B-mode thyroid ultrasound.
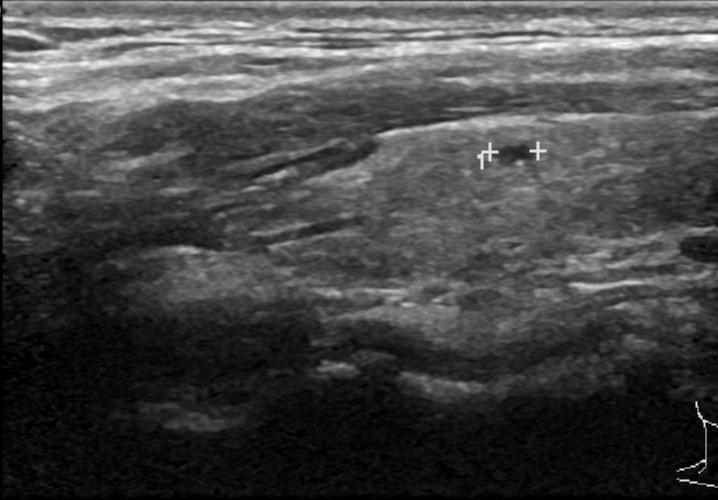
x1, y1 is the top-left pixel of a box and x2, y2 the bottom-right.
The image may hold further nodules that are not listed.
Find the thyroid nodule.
The nodule is at (x1=498 y1=135 x2=537 y2=172).
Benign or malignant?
Benign.